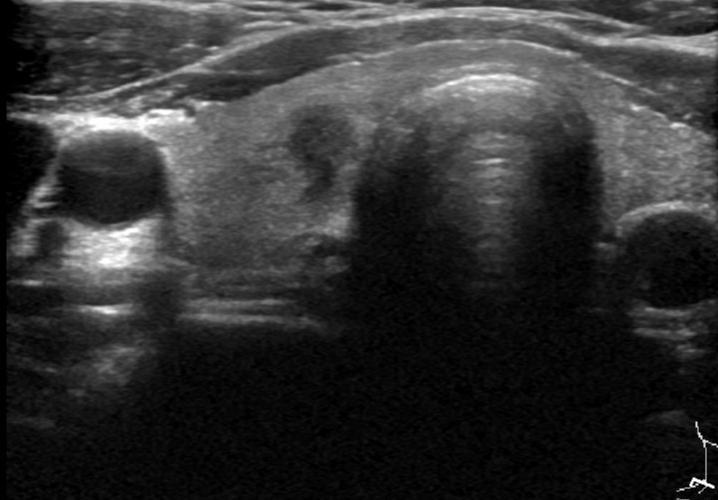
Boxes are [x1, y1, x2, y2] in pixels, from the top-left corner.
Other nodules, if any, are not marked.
B-mode ultrasound of the thyroid.
FINDINGS
There is a thyroid nodule at [283, 101, 362, 206].
BIOPSY
Malignant nodule.